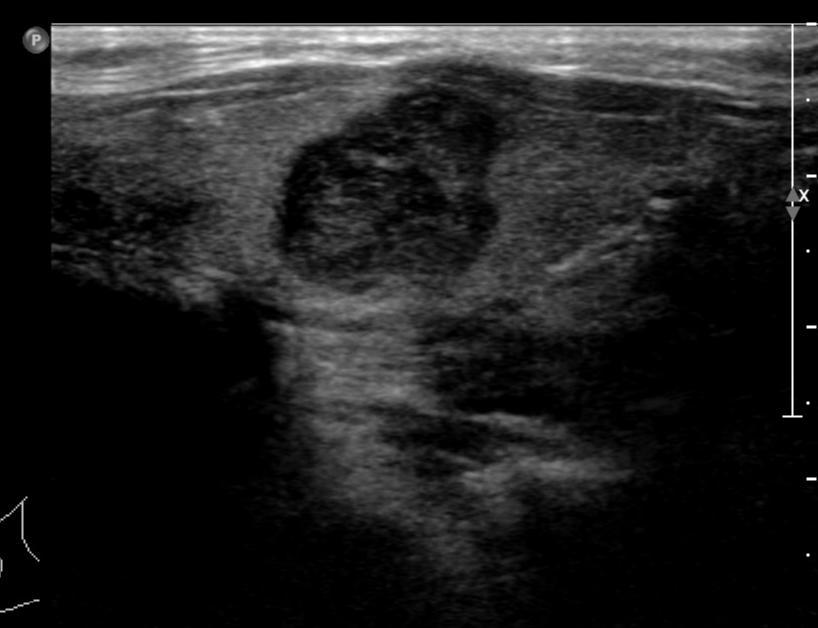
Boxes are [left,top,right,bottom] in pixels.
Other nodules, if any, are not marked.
Grey-scale thyroid ultrasound image.
A thyroid nodule is seen at [261,73,522,300]. It was malignant on biopsy.